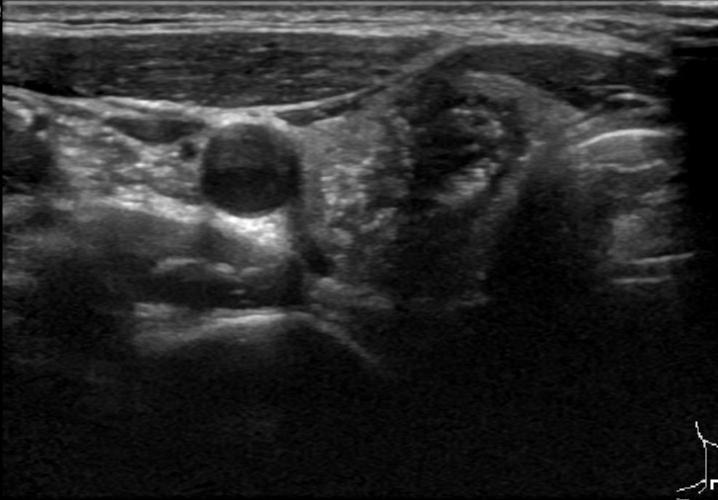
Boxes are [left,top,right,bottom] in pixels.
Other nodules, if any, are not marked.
Ultrasound of the thyroid gland, two-dimensional grey-scale view.
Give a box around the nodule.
[321,74,536,237]
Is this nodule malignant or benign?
Malignant on biopsy.